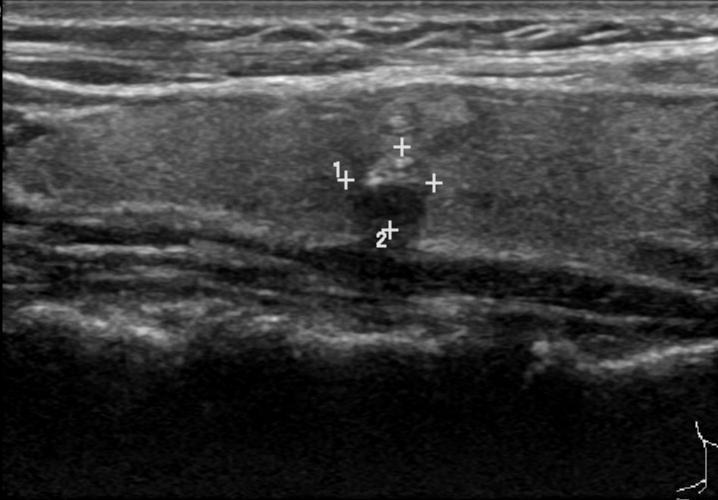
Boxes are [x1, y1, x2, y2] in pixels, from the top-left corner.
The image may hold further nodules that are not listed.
Still image from a thyroid ultrasound examination.
Malignant nodule (biopsy-confirmed): [349, 154, 430, 224]. Its width is about an eighth of the image's.